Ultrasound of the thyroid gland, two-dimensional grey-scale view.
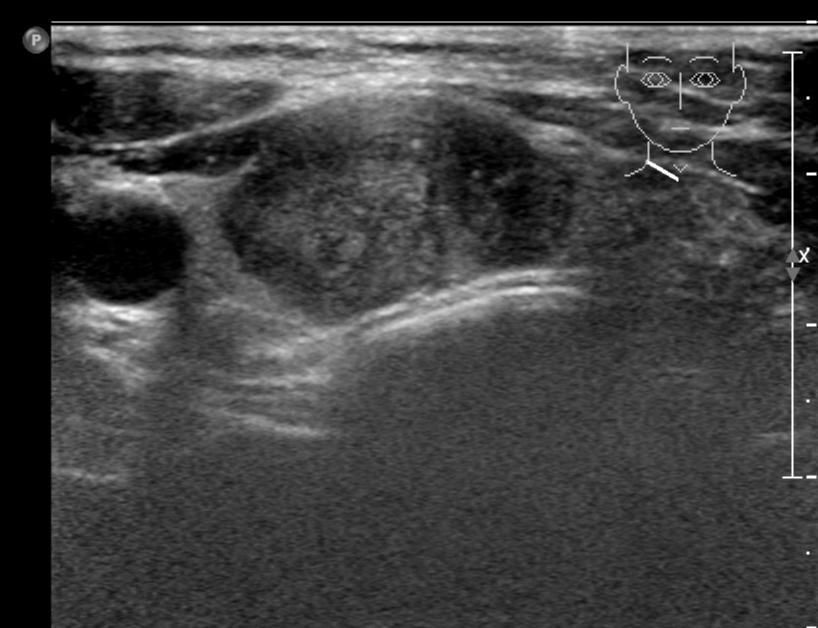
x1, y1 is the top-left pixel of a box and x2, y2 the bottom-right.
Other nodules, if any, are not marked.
Biopsy-proven malignant nodule at (x1=211 y1=103 x2=585 y2=326).